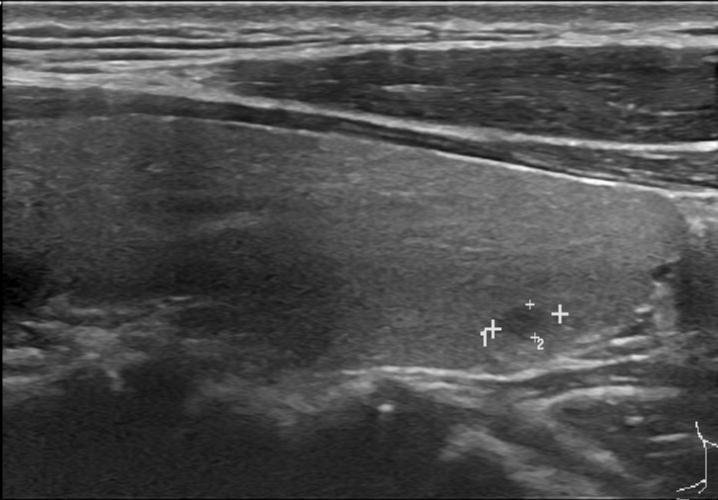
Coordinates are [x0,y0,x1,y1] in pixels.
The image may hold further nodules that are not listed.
Ultrasound of the thyroid gland, two-dimensional grey-scale view.
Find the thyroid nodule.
[493,303,551,336]
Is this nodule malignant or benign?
Benign.